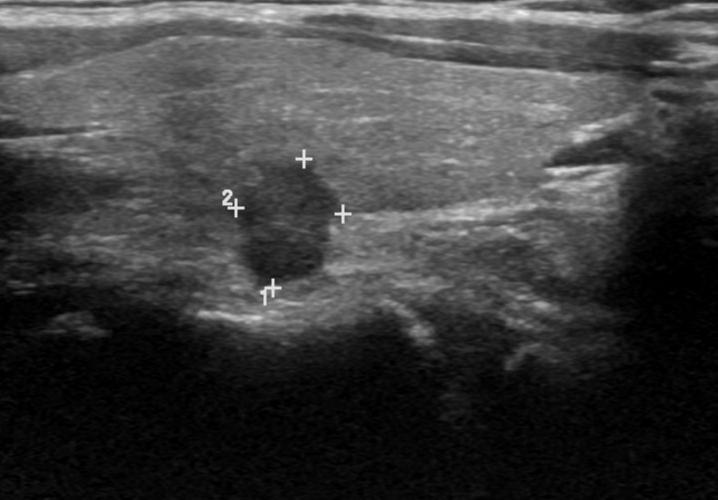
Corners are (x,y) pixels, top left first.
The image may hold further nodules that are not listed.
B-mode thyroid ultrasound.
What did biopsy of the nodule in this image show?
Biopsy showed a malignant nodule.
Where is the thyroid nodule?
(237,158) to (336,290)